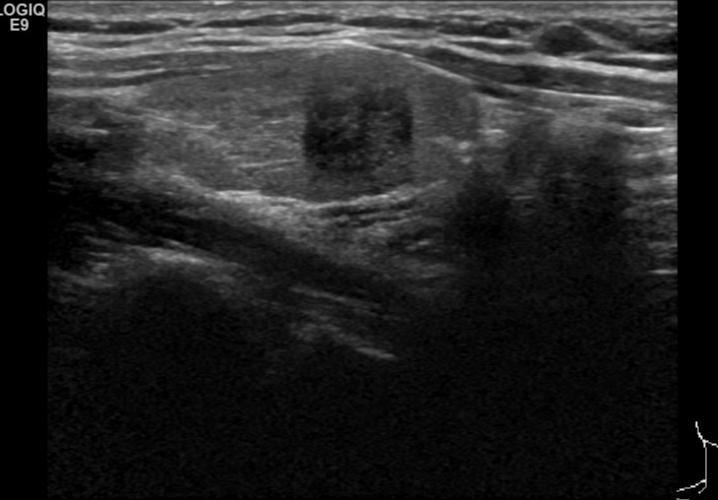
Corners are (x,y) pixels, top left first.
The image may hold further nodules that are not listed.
B-mode thyroid ultrasound.
A malignant thyroid nodule, confirmed by biopsy, at (292,64) to (430,190).